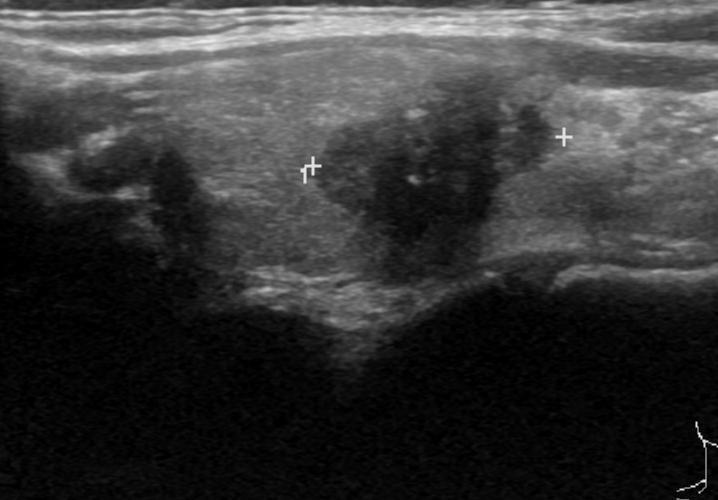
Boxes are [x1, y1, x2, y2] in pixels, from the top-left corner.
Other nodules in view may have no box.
Thyroid sonogram, B-mode.
Finding: A thyroid nodule occupies [309, 87, 551, 218].
Outcome: Malignant.